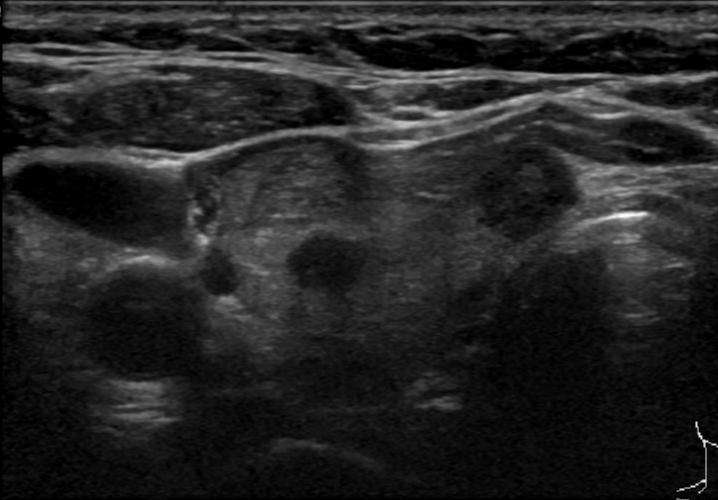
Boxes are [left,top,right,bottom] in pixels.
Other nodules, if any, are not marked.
Thyroid sonogram, B-mode.
A thyroid nodule is seen at [469,142,586,254]. It spans about a sixth of the image width. Biopsy confirmed a malignant nodule.